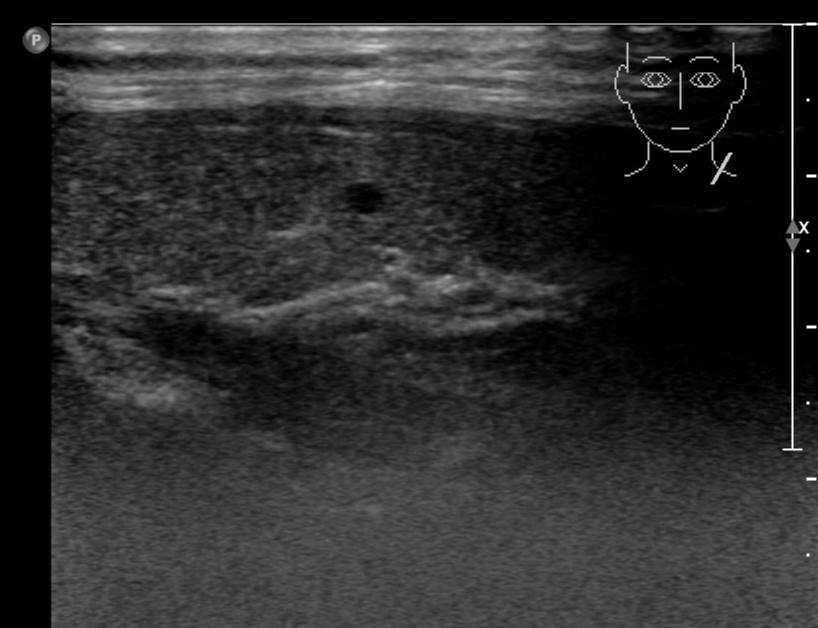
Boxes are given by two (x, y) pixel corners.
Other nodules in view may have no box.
Neck ultrasound showing the thyroid, grey scale.
A thyroid nodule is seen at (330, 177)-(404, 220). It spans about a tenth of the image width. Biopsy showed it to be benign.